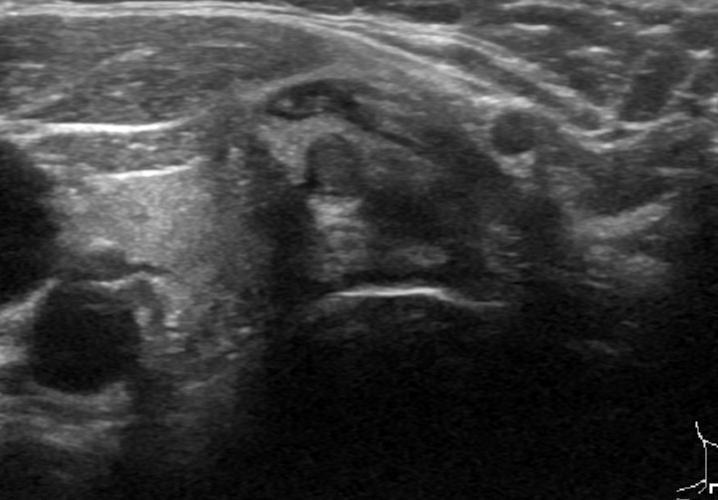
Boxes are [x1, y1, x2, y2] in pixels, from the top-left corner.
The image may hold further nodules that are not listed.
Still image from a thyroid ultrasound examination.
{"nodules": [{"box": [298, 122, 368, 219]}], "biopsy": "malignant"}